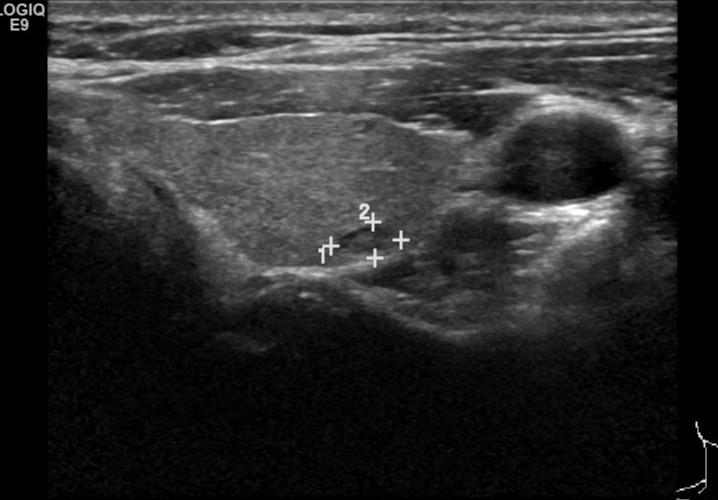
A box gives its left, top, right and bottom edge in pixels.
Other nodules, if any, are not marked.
Thyroid sonogram, B-mode.
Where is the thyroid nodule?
At [338, 223, 397, 251].
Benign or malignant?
Benign on biopsy.